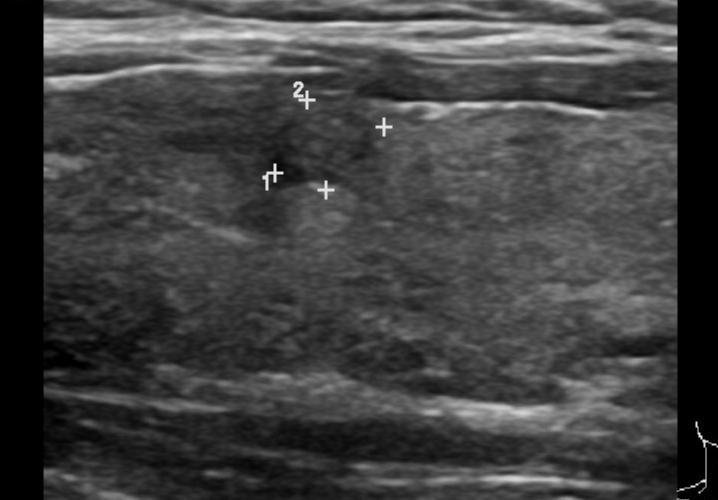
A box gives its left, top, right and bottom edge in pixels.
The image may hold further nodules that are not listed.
Thyroid sonogram, B-mode.
There is a thyroid nodule at [270, 102, 381, 181]. Biopsy confirmed a benign nodule.